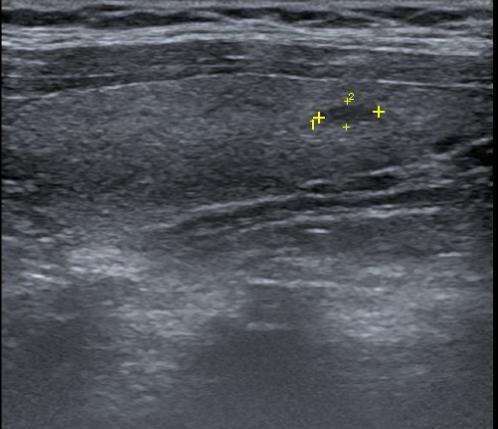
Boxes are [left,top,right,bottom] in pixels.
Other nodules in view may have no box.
This is a B-mode ultrasound image of the thyroid gland.
Findings: The nodule is at [318,101,378,124]. It spans about an eighth of the image width.
Pathology: Benign nodule.